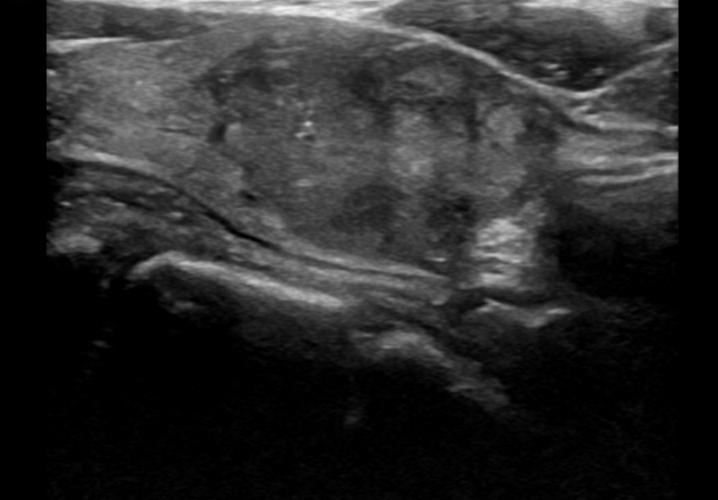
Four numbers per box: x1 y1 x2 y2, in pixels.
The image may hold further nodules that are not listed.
B-mode thyroid ultrasound.
Location: (201 13 574 268)
Pathology: malignant